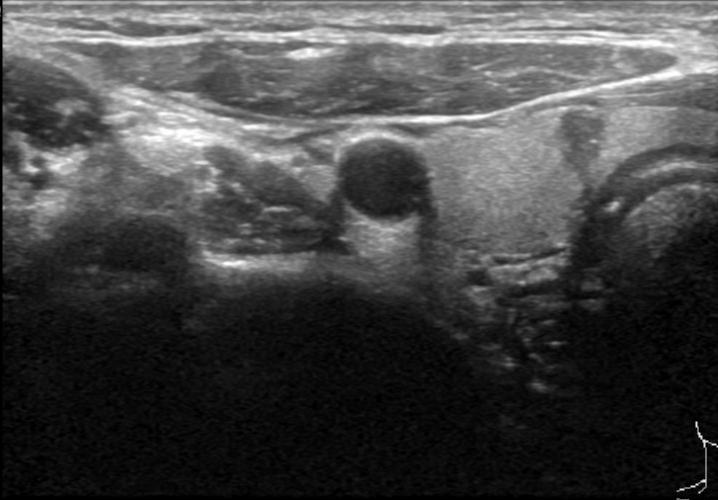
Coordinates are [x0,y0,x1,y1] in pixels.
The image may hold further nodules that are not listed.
Thyroid sonogram, B-mode.
At [551,94,611,189] there is a thyroid nodule that proved malignant on biopsy.